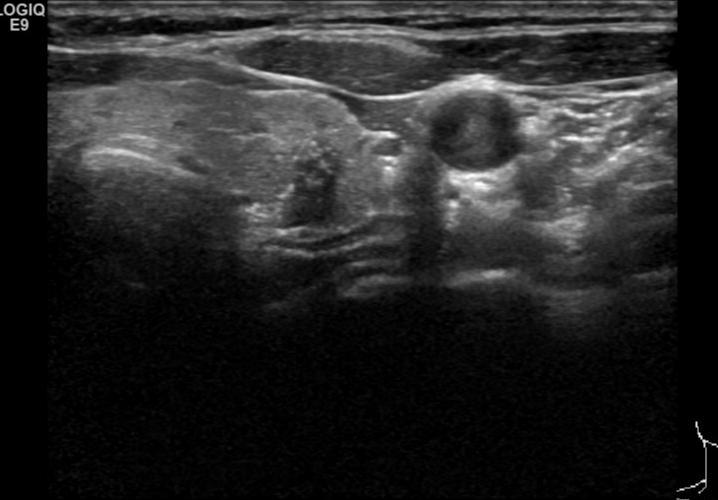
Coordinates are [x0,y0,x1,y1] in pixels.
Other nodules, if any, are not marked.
Thyroid sonogram, B-mode.
Malignant nodule (biopsy-confirmed): [284,122,345,203].